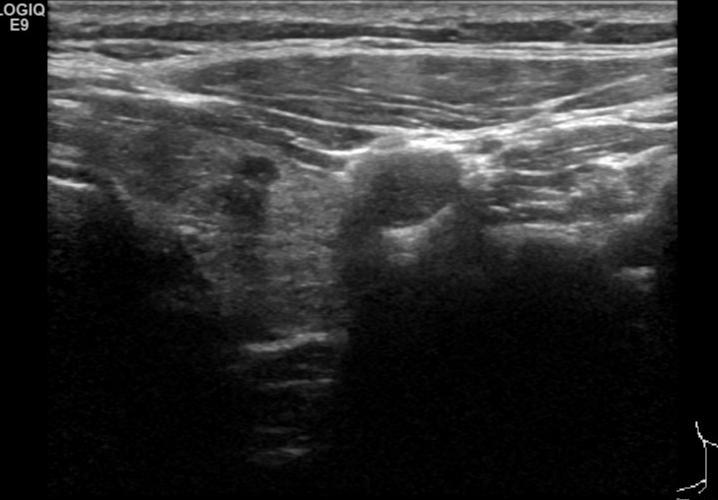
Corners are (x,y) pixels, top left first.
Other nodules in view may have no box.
Thyroid sonogram, B-mode.
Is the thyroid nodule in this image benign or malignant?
Malignant.
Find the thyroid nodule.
At (203,143) to (287,227).